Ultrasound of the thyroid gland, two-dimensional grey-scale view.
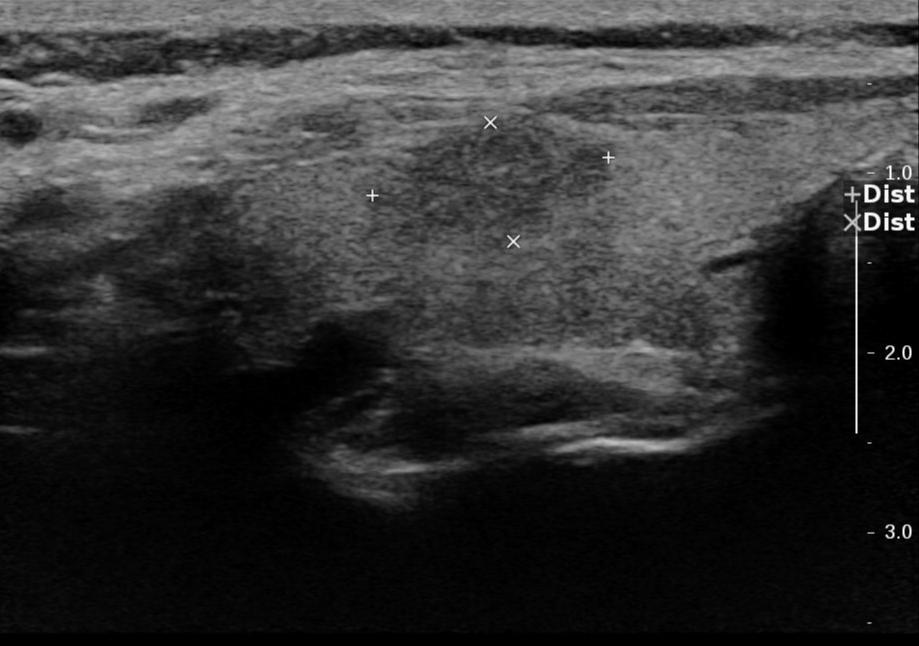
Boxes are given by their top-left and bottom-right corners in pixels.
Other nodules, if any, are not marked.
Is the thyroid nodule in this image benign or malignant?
It was malignant on biopsy.
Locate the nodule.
The nodule is at (378,109) to (626,257).